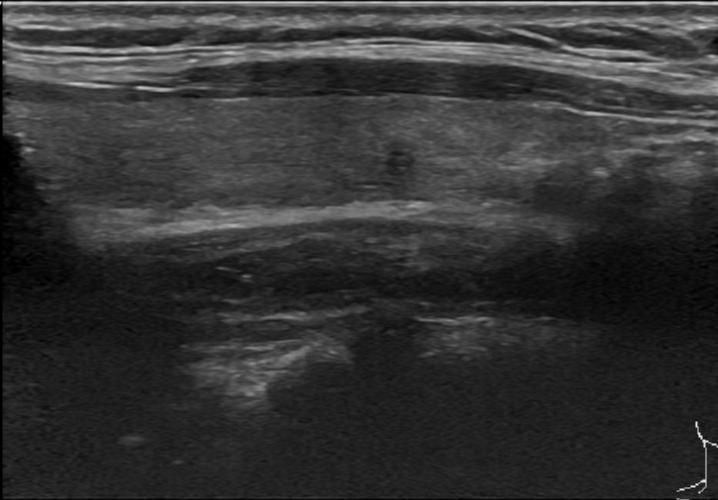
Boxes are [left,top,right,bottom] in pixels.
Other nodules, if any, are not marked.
Ultrasound of the thyroid gland, two-dimensional grey-scale view.
At [367,133,430,204] there is a thyroid nodule that proved malignant on biopsy.